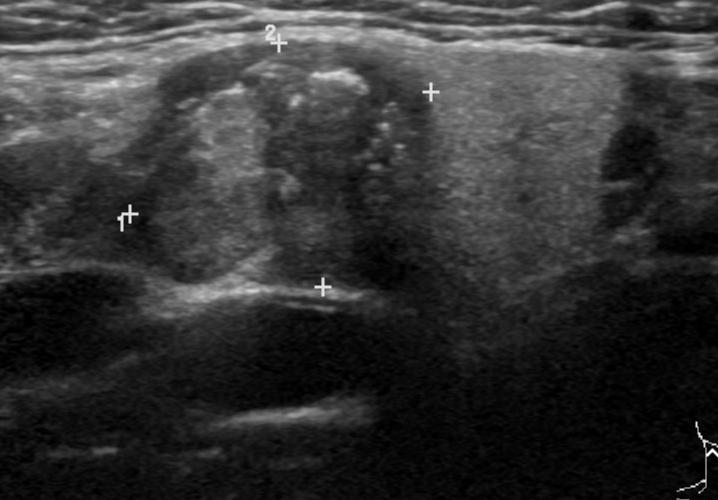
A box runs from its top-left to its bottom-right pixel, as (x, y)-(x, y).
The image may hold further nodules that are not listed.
This is a B-mode ultrasound image of the thyroid gland.
FINDINGS
There is a thyroid nodule at (132, 51)-(418, 291).
BIOPSY
Malignant.